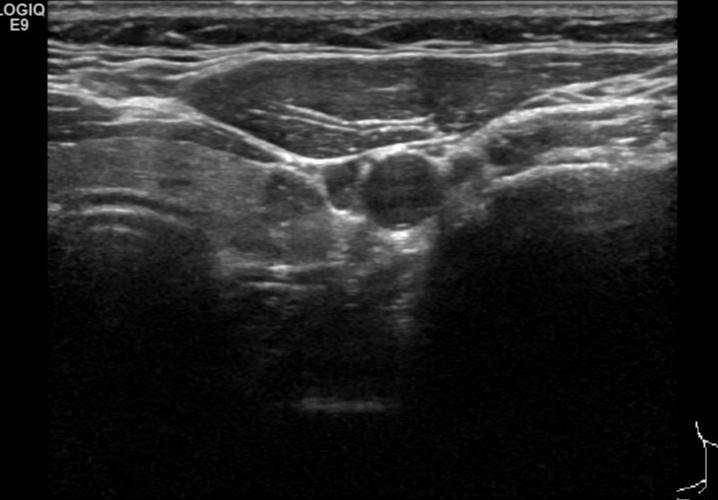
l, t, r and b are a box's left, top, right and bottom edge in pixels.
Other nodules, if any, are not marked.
Ultrasound of the thyroid gland, two-dimensional grey-scale view.
A thyroid nodule occupies (l=248, t=159, r=333, b=226). Its width is about an eighth of the image's. It was malignant on biopsy.